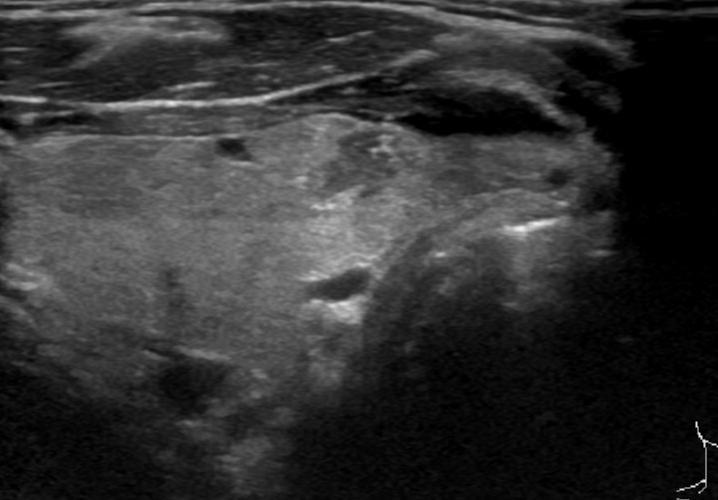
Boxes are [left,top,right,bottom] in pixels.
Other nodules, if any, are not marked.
Still image from a thyroid ultrasound examination.
A thyroid nodule occupies [299,114,418,207]. It spans about a sixth of the image width. It was malignant on biopsy.